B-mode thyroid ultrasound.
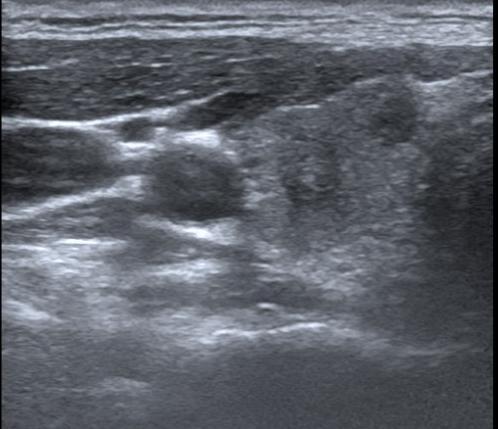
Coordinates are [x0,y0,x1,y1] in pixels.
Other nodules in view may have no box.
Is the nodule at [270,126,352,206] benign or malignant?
Malignant on biopsy.